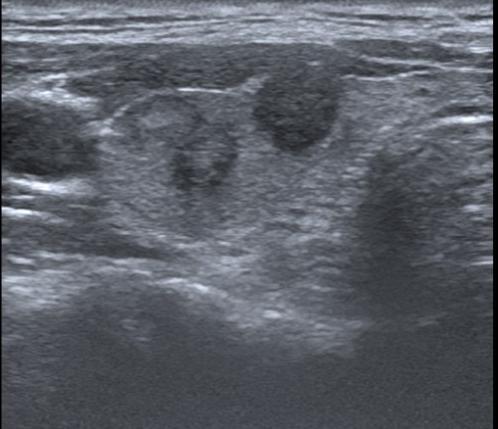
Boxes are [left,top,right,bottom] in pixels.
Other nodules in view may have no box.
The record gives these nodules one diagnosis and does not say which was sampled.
Ultrasound of the thyroid gland, two-dimensional grey-scale view.
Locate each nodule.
[109,86,201,143]; [172,124,236,194]; [251,55,359,161] (left to right).
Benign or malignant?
Recorded diagnosis for the nodules together: malignant.